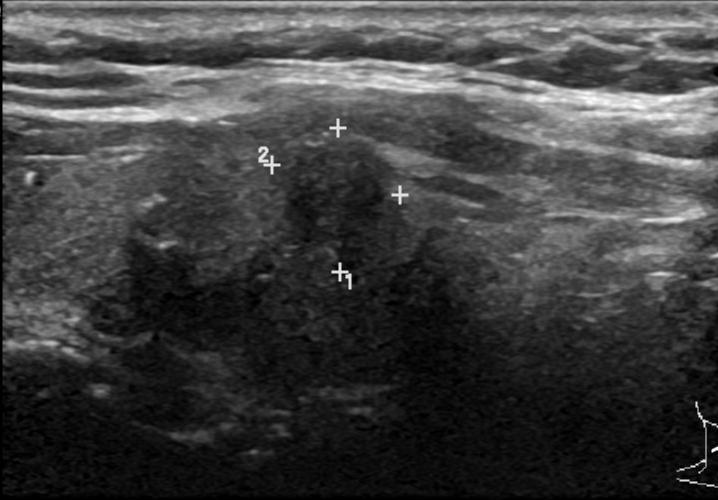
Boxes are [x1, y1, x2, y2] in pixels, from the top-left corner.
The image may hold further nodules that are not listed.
Ultrasound of the thyroid gland, two-dimensional grey-scale view.
A thyroid nodule is seen at [276, 130, 393, 266]. Biopsy result: malignant.